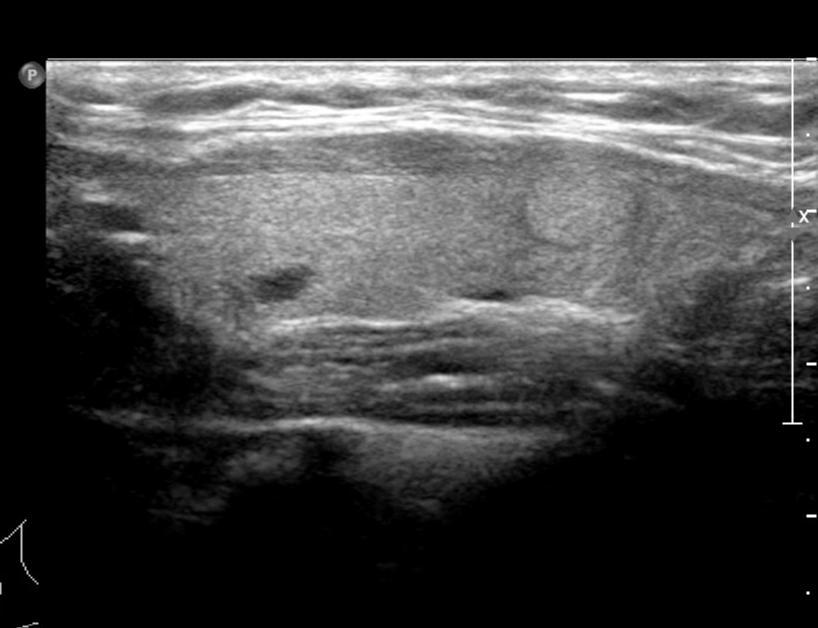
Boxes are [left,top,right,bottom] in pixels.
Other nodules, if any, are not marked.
Neck ultrasound showing the thyroid, grey scale.
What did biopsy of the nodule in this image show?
Benign.
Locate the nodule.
At [238,254,333,313].